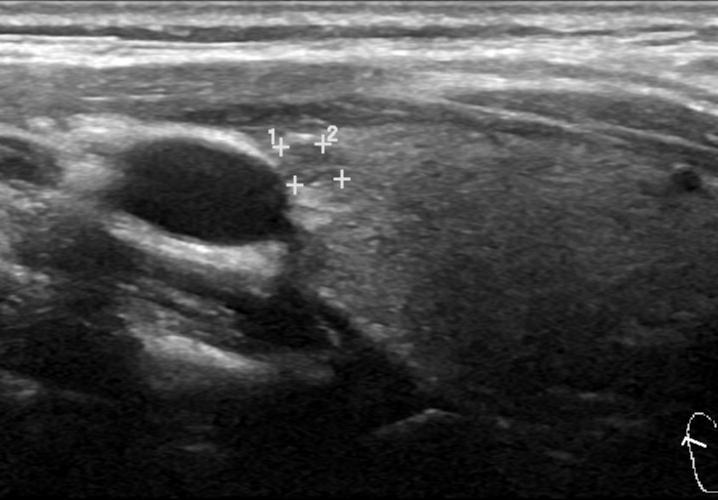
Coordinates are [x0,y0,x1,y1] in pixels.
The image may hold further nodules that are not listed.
Ultrasound of the thyroid gland, two-dimensional grey-scale view.
At [281,133,332,190] there is a thyroid nodule that proved benign on biopsy.